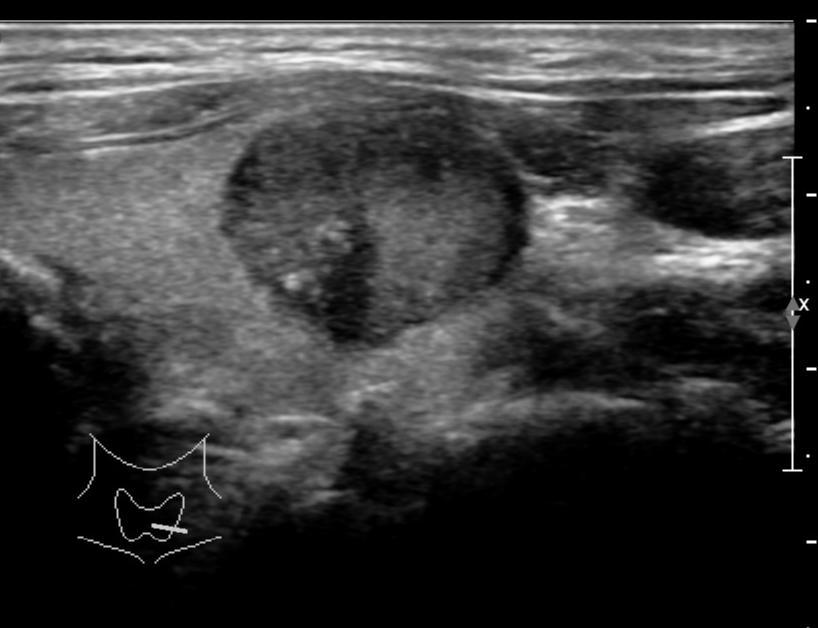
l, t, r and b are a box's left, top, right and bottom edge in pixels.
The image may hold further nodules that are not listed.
Thyroid sonogram, B-mode.
FINDINGS
The nodule is at (l=211, t=83, r=550, b=363).
BIOPSY
Malignant nodule.